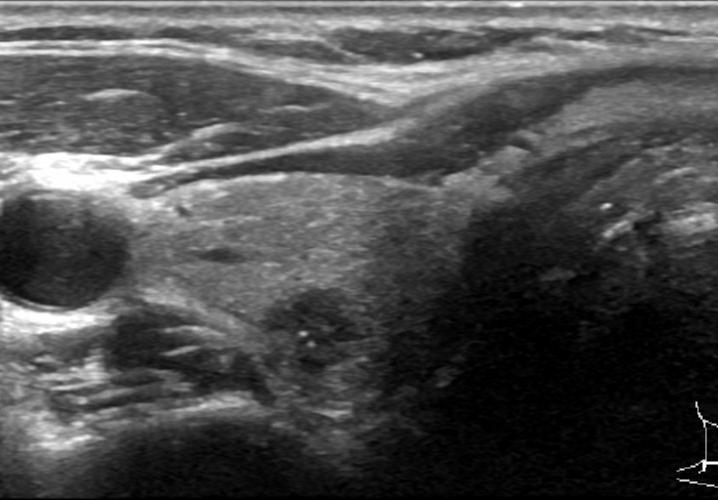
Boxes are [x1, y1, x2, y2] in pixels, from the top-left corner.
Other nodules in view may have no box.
This is a B-mode ultrasound image of the thyroid gland.
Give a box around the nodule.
The nodule is at [256, 277, 389, 375].
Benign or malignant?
Malignant.